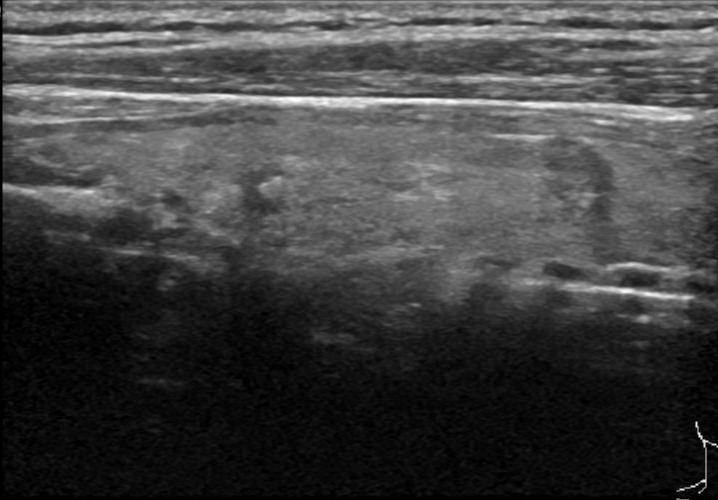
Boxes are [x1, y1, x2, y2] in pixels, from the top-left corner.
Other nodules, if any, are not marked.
Ultrasound of the thyroid gland, two-dimensional grey-scale view.
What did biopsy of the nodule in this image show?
It was malignant on biopsy.
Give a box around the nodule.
[530, 130, 622, 235]